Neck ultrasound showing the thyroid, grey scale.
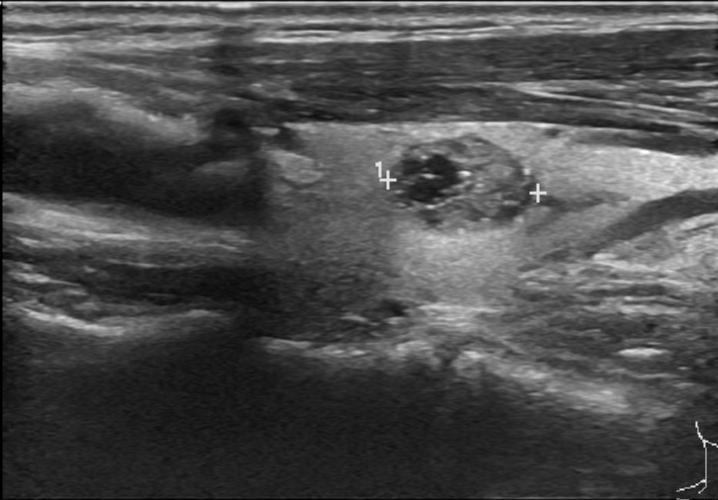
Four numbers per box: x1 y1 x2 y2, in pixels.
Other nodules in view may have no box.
nodule box: (394 129 533 238)
biopsy: malignant